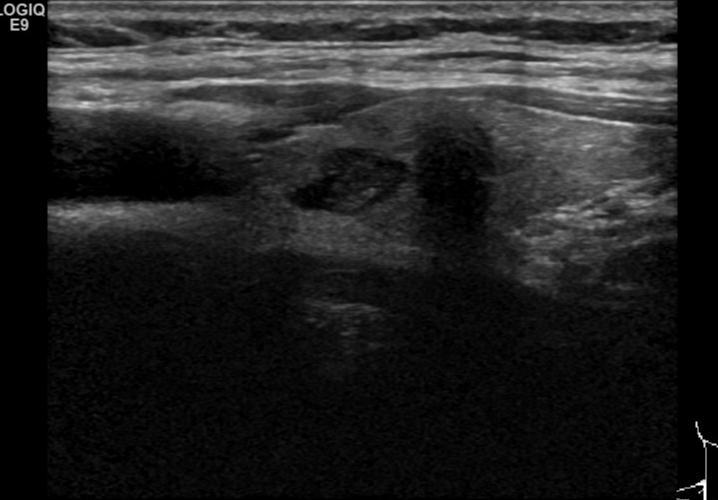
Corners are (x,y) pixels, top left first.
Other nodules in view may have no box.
B-mode ultrasound of the thyroid.
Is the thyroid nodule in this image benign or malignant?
It was benign on biopsy.
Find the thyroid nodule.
The nodule is at (281,137) to (412,224).